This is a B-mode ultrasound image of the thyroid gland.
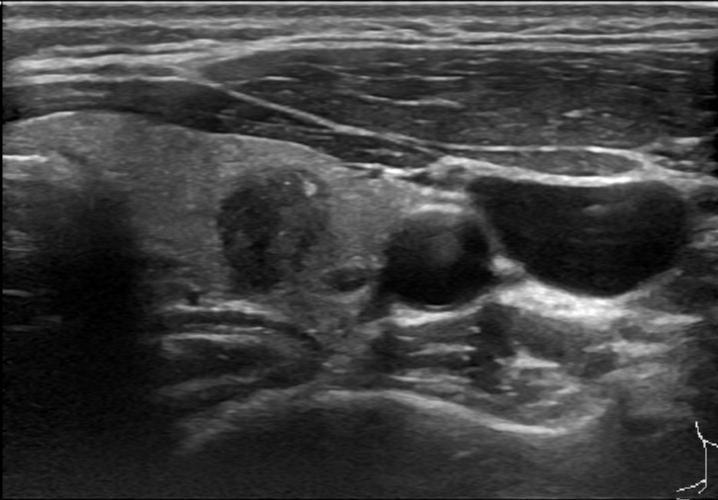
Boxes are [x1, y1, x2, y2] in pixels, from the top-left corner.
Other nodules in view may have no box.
Pathology: malignant
Location: [211, 151, 334, 307]